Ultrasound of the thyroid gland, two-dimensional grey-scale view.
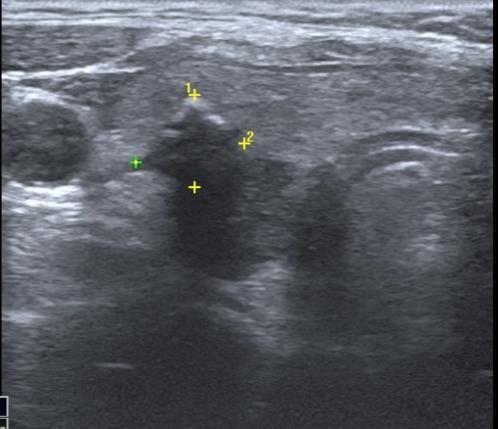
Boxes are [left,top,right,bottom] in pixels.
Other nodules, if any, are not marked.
A thyroid nodule occupies [146,96,241,181]. Biopsy result: malignant.